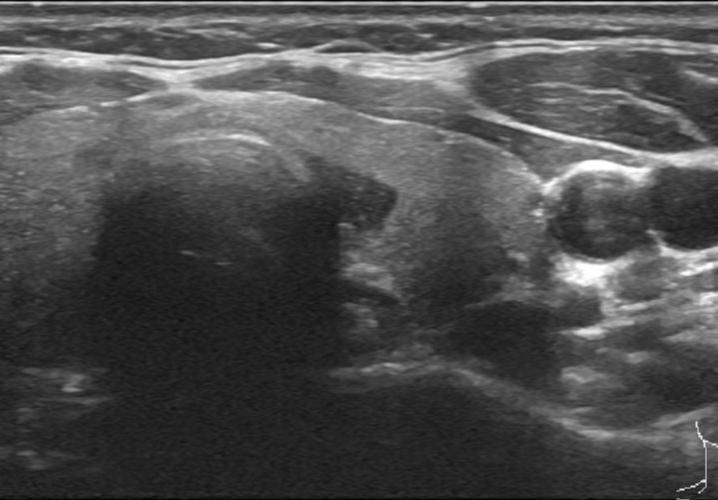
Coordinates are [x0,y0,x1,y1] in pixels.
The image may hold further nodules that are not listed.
B-mode thyroid ultrasound.
Ultrasound: Thyroid nodule at [309,142,412,251].
Biopsy: Benign nodule.